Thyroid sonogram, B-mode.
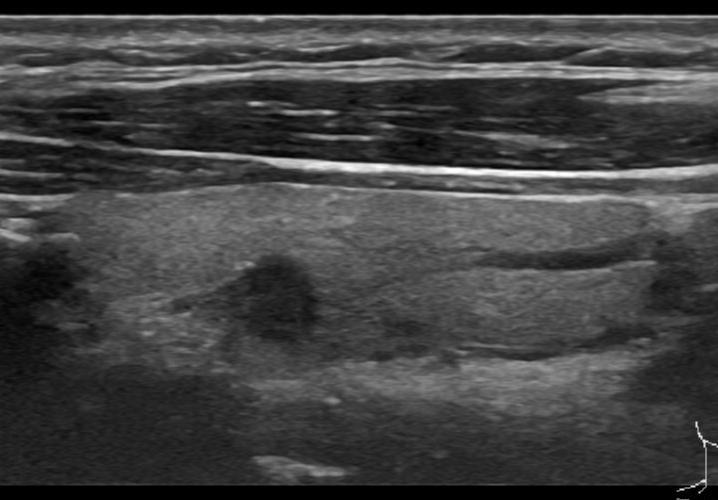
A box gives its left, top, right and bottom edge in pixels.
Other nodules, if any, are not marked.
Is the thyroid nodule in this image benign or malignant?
Malignant on biopsy.
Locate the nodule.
[223, 237, 318, 345]